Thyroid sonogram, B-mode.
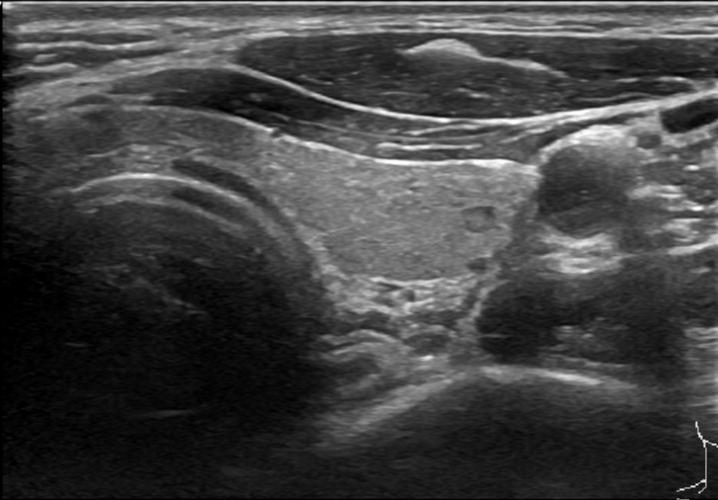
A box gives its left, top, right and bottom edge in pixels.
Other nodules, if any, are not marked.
Benign nodule (biopsy-confirmed): [457, 201, 504, 244].